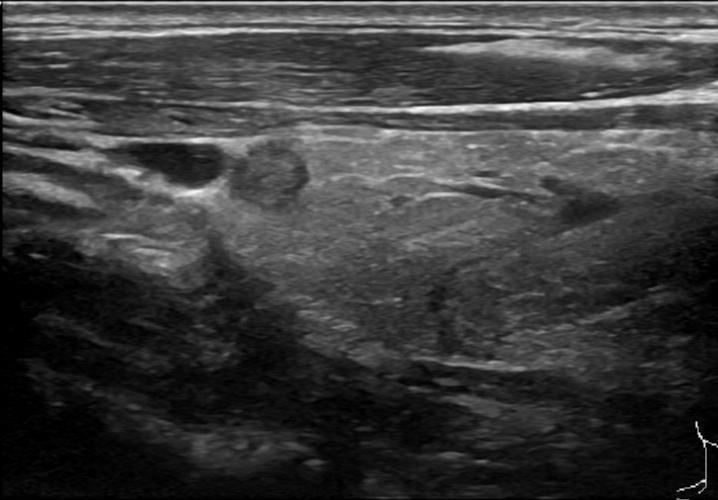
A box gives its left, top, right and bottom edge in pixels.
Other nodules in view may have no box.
B-mode ultrasound of the thyroid.
{"nodules": [{"box": [221, 130, 317, 216]}], "biopsy": "malignant"}